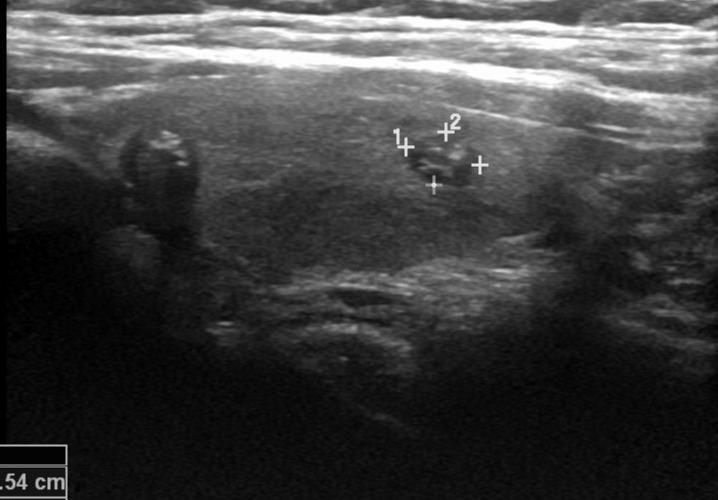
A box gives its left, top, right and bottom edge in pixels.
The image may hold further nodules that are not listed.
Thyroid sonogram, B-mode.
Biopsy-proven malignant nodule at [107, 124, 213, 208]. Its width is about a sixth of the image's.